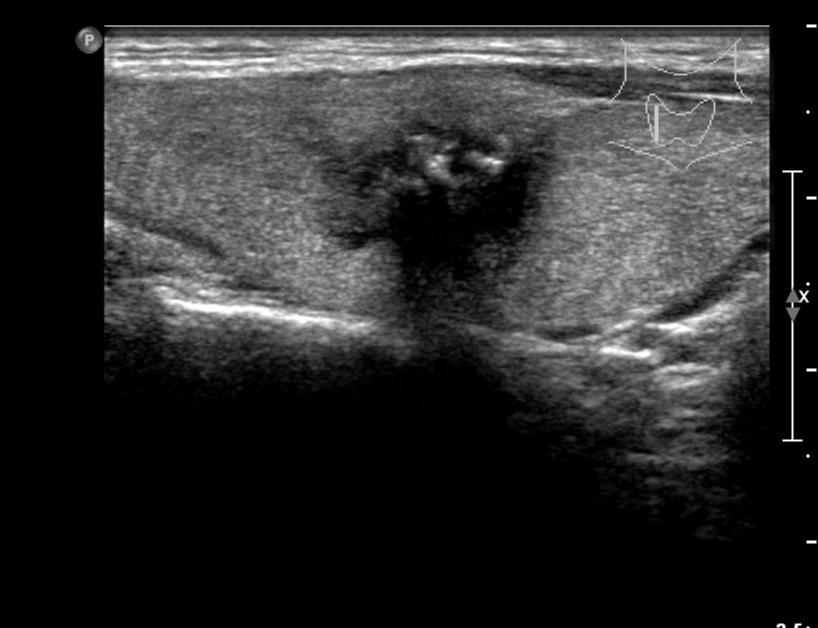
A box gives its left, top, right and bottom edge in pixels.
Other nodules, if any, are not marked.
Ultrasound of the thyroid gland, two-dimensional grey-scale view.
Malignant nodule (biopsy-confirmed): [308, 106, 550, 268].